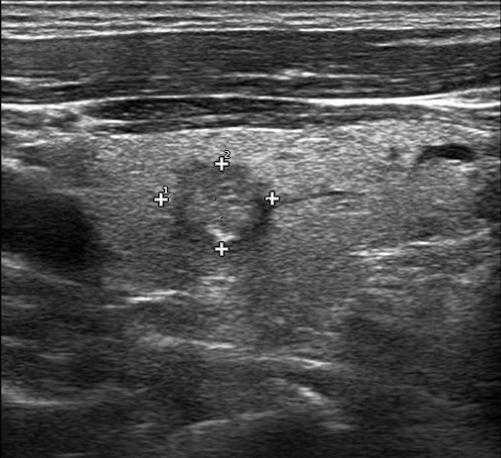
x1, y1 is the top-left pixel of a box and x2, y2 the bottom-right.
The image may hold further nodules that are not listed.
B-mode thyroid ultrasound.
Findings: A nodule lies at (x1=171 y1=164 x2=271 y2=244). Its width is about a fifth of the image's.
Pathology: Malignant.